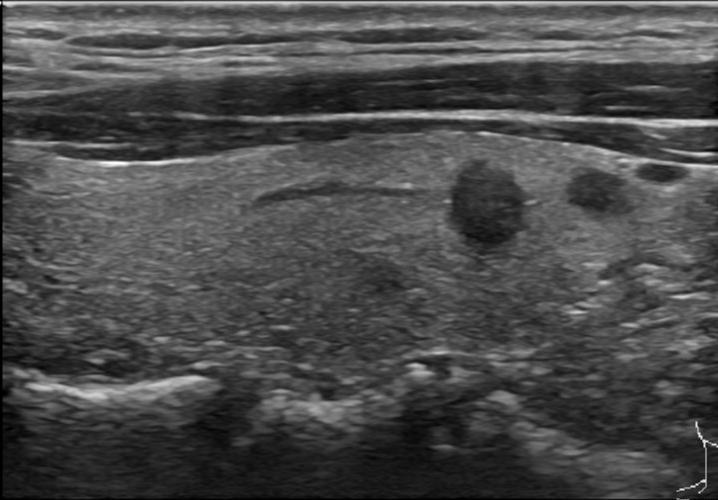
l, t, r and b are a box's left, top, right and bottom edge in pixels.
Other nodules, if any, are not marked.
This is a B-mode ultrasound image of the thyroid gland.
Pathology: malignant
Location: (l=437, t=146, r=532, b=261)